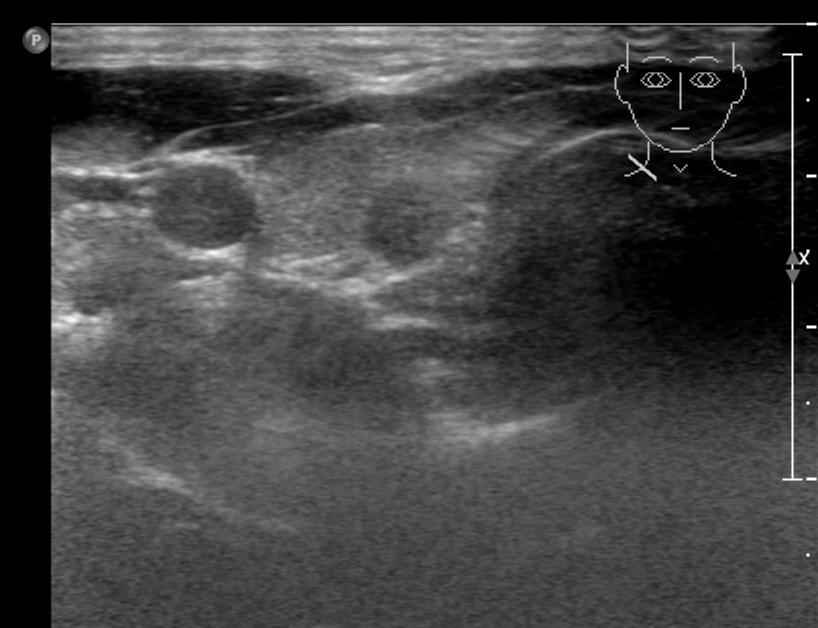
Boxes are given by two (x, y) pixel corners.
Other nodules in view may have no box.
B-mode ultrasound of the thyroid.
Ultrasound: A thyroid nodule is seen at (357, 169)-(456, 281). Its width is about an eighth of the image's.
Biopsy: Malignant nodule.